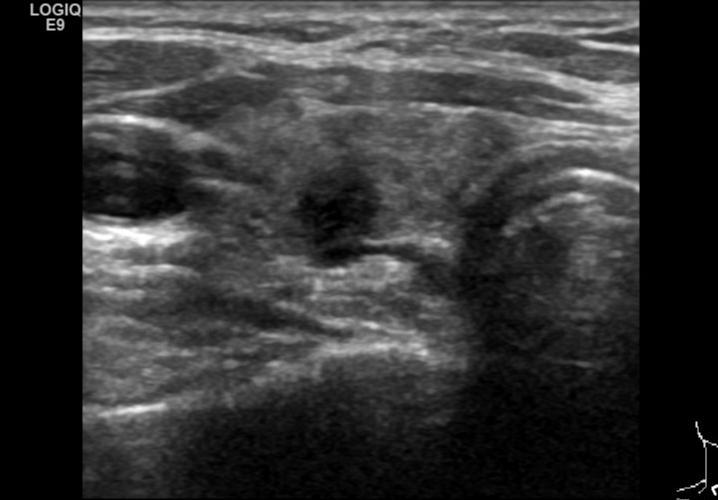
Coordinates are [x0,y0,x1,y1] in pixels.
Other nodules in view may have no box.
This is a B-mode ultrasound image of the thyroid gland.
Location: [287,143,386,276]
Pathology: malignant